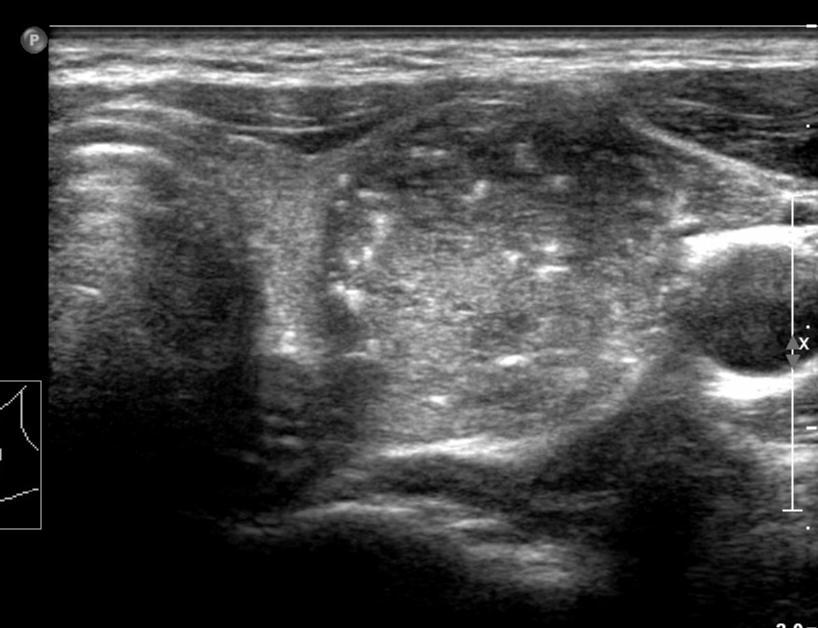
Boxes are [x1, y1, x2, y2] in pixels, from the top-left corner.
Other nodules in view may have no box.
Thyroid sonogram, B-mode.
nodule box: [309, 73, 667, 431]
biopsy: malignant